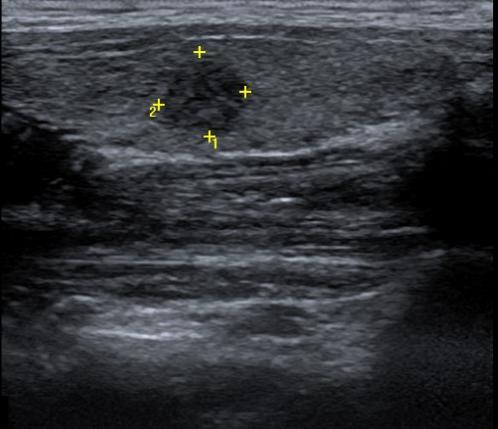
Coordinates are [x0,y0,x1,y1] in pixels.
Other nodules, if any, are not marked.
Grey-scale thyroid ultrasound image.
FINDINGS
A thyroid nodule occupies [158,56,245,134]. Its width is about a sixth of the image's.
BIOPSY
Malignant.